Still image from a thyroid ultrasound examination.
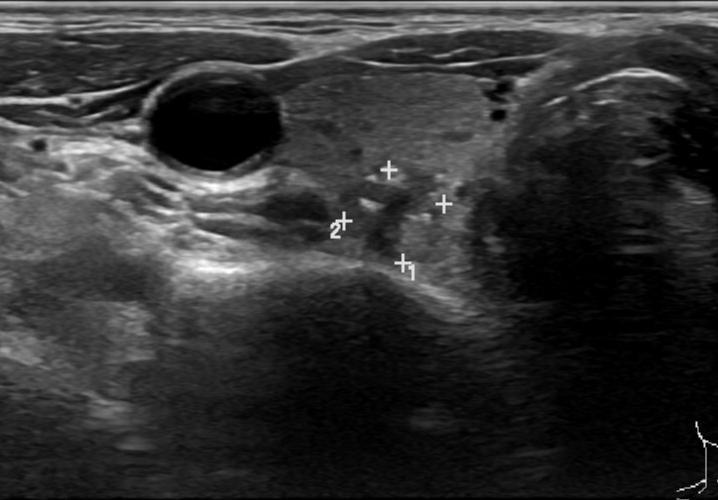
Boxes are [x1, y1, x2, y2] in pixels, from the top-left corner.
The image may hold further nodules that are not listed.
Ultrasound: The nodule is at [338, 166, 440, 254].
Biopsy: Malignant.